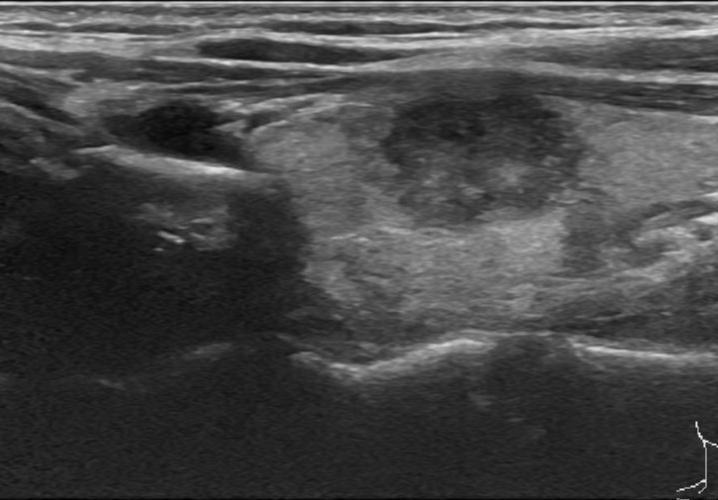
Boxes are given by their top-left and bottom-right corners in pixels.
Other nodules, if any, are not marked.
Neck ultrasound showing the thyroid, grey scale.
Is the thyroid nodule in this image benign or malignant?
Malignant on biopsy.
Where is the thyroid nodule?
(366,75) to (592,240)